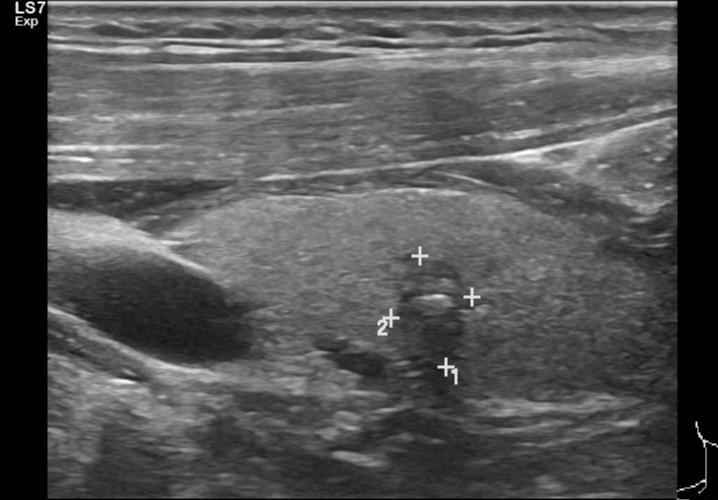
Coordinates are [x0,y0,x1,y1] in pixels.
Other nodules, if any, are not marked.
Neck ultrasound showing the thyroid, grey scale.
{"nodules": [{"box": [396,254,465,351]}], "biopsy": "malignant"}